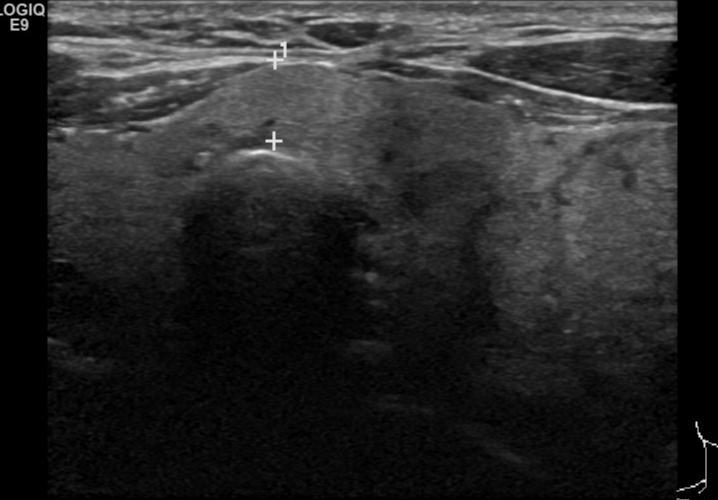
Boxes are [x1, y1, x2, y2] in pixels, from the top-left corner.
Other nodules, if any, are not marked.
This is a B-mode ultrasound image of the thyroid gland.
biopsy: benign
nodule box: [215, 51, 333, 147]